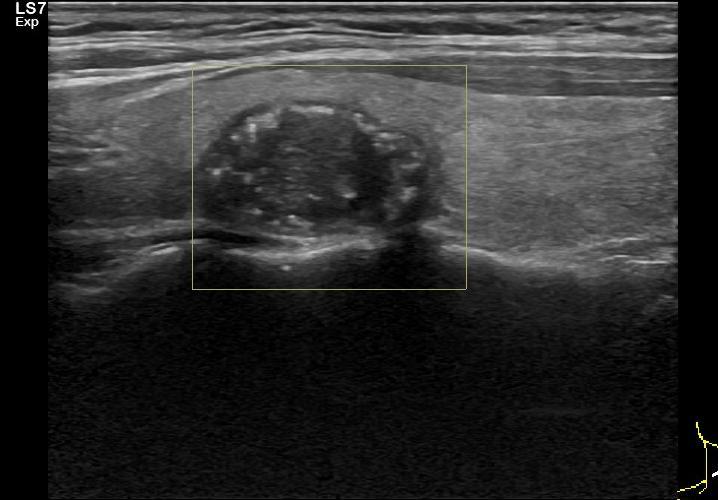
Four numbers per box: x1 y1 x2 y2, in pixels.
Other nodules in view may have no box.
B-mode thyroid ultrasound.
There is a thyroid nodule at (197 95 448 246). The biopsy-confirmed diagnosis is malignant.